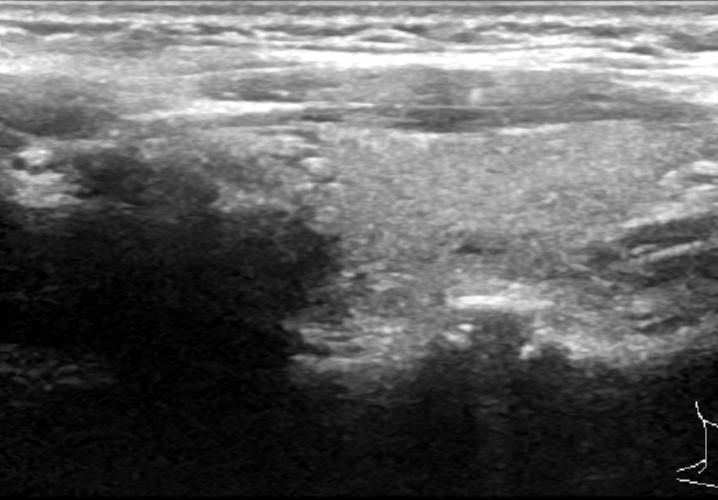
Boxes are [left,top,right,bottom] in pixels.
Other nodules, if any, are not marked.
B-mode thyroid ultrasound.
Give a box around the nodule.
[446,223,515,263]
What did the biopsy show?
Benign on biopsy.